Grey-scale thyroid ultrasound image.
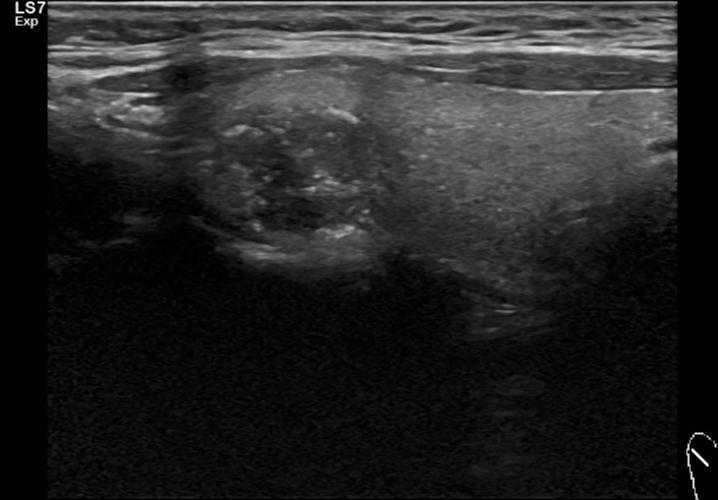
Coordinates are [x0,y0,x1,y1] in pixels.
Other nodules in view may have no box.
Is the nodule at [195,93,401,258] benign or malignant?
Malignant on biopsy.